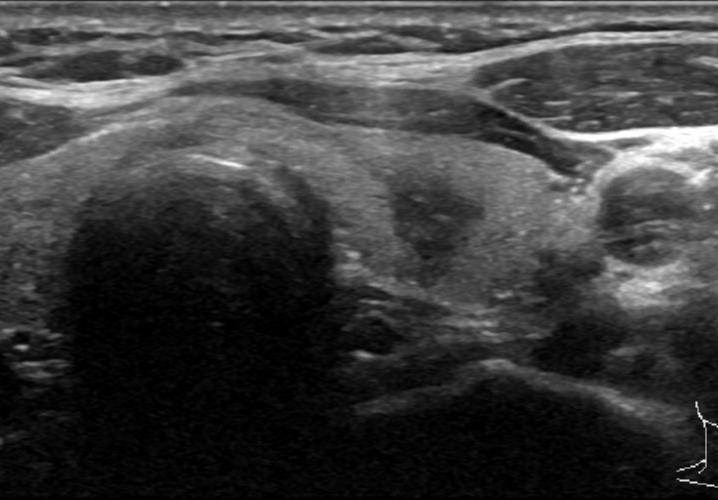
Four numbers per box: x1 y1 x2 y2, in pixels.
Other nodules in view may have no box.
Neck ultrasound showing the thyroid, grey scale.
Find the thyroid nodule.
The nodule is at (373 160 494 292).
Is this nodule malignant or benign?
Malignant on biopsy.